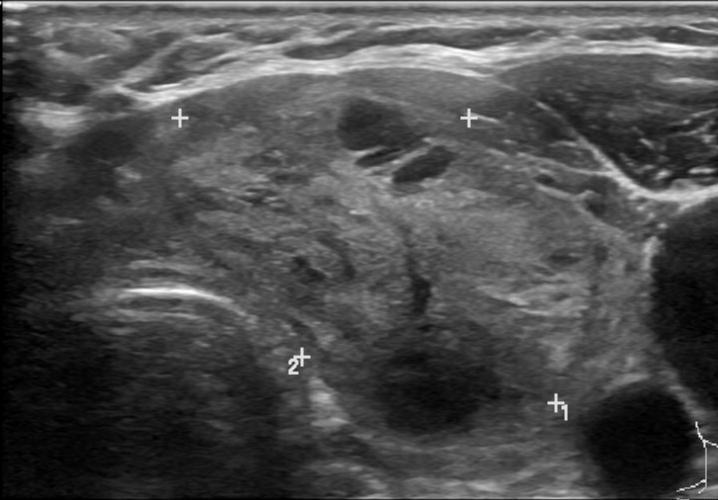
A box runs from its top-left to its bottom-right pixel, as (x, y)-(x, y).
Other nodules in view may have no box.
Still image from a thyroid ultrasound examination.
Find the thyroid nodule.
At (155, 79)-(588, 418).
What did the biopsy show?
Benign.